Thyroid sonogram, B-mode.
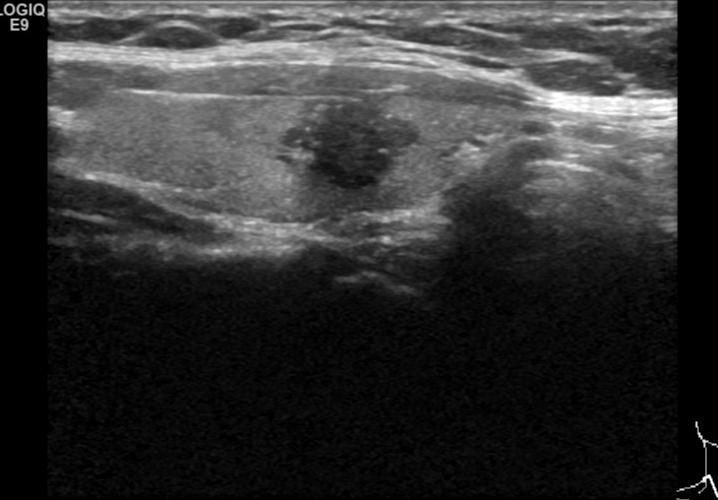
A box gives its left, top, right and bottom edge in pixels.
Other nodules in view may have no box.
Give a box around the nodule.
The nodule is at [279, 91, 420, 198].
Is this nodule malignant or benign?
Malignant on biopsy.